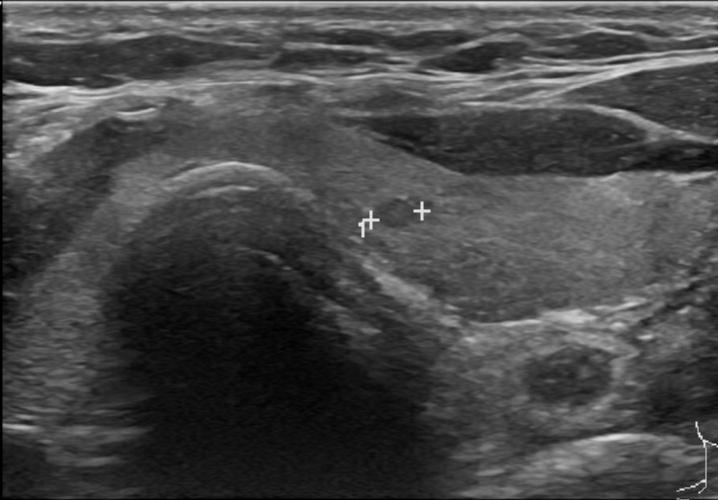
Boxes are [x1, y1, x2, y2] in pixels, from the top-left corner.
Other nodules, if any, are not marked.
Still image from a thyroid ultrasound examination.
{"nodules": [{"box": [376, 190, 414, 238]}], "biopsy": "benign"}